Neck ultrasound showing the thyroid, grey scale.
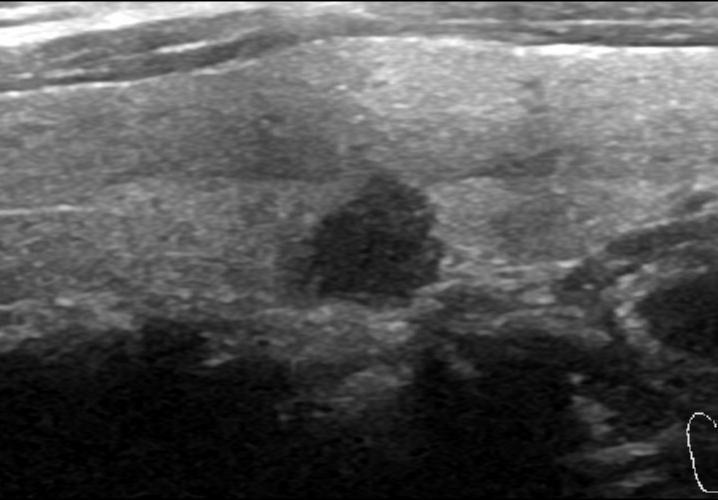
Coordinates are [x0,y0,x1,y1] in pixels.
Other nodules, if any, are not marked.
{"nodules": [{"box": [287,151,458,329]}], "biopsy": "malignant"}